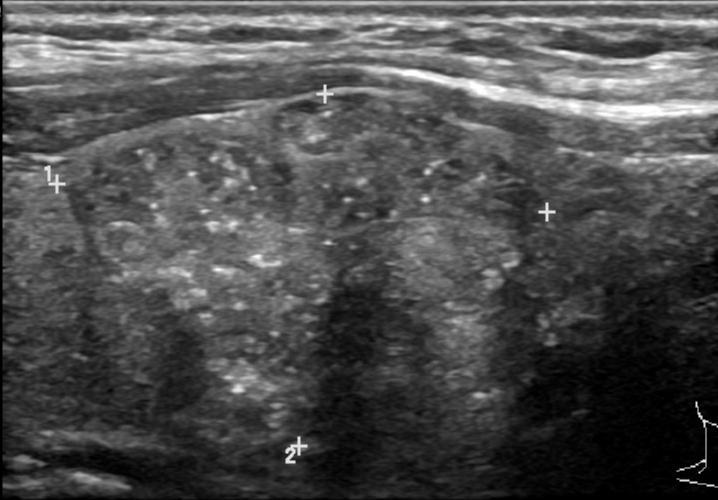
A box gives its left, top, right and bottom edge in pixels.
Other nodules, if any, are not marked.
This is a B-mode ultrasound image of the thyroid gland.
biopsy: malignant
nodule box: [55, 98, 550, 431]